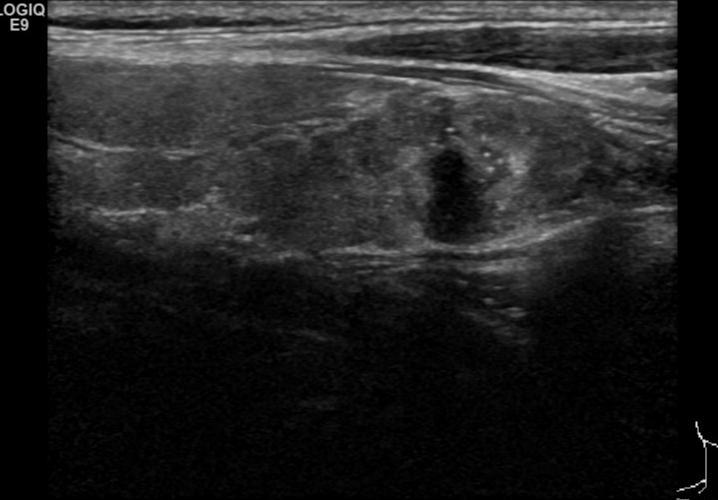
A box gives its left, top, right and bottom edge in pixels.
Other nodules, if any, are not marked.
Thyroid sonogram, B-mode.
FINDINGS
The nodule is at [343, 79, 609, 250].
BIOPSY
Malignant.